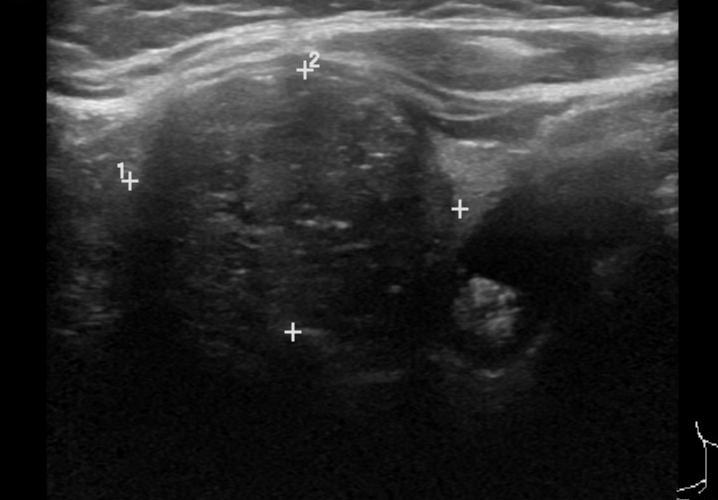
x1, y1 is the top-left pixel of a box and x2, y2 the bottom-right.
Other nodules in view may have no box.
This is a B-mode ultrasound image of the thyroid gland.
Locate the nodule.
At (x1=133 y1=74 x2=459 y2=328).
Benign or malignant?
It was malignant on biopsy.